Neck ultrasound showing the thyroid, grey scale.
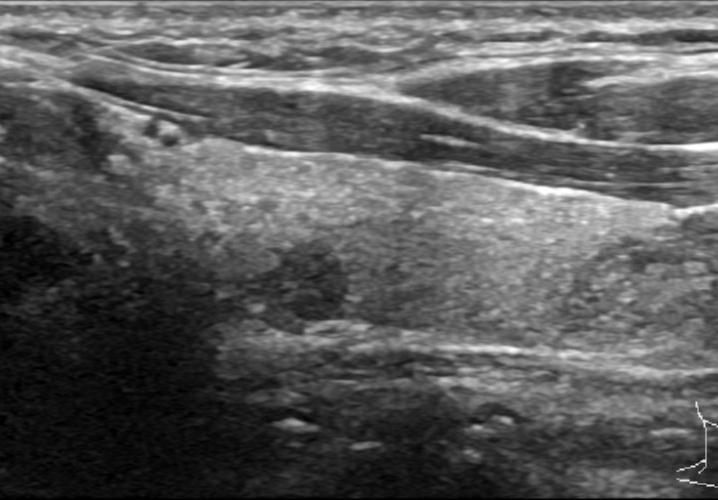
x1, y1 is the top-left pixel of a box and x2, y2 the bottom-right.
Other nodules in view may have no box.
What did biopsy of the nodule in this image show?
It was malignant on biopsy.
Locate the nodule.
The nodule is at (x1=263 y1=226 x2=357 y2=324).